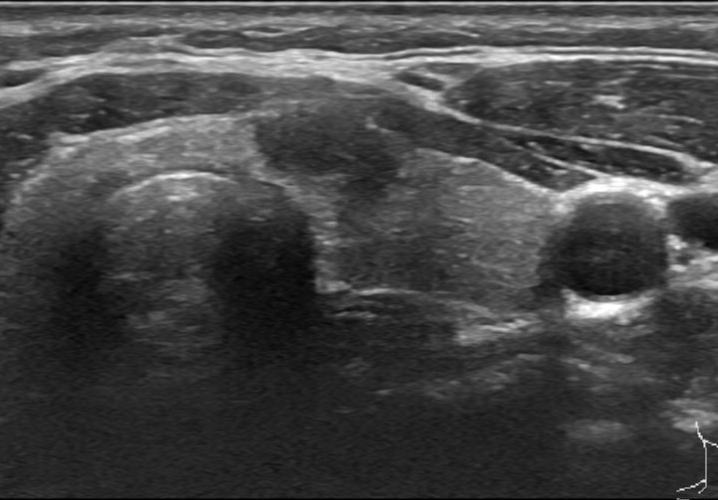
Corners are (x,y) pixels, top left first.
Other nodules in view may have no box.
This is a B-mode ultrasound image of the thyroid gland.
A nodule lies at (248,102) to (409,198). Biopsy result: malignant.